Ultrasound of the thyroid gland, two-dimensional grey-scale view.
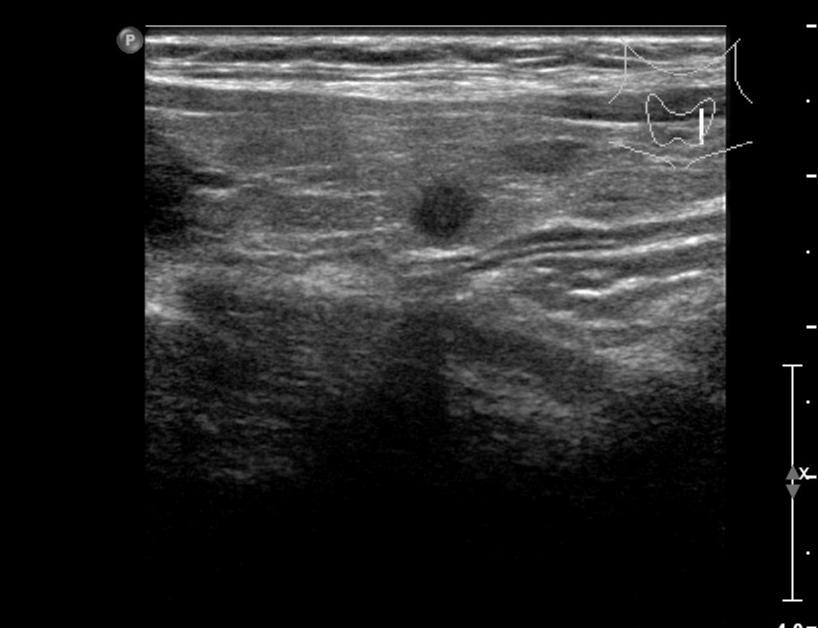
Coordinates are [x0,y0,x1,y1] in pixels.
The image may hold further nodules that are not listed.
A thyroid nodule occupies [405,178,483,248]. Biopsy showed it to be malignant.